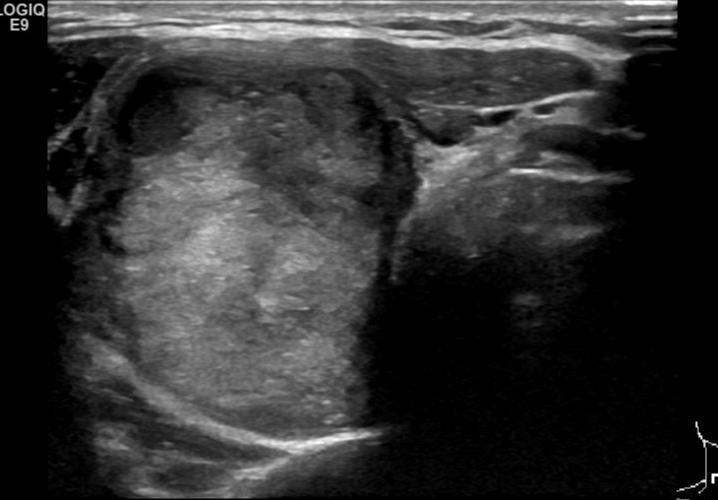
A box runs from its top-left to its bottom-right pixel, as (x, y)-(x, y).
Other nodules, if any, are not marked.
This is a B-mode ultrasound image of the thyroid gland.
A nodule lies at (75, 29)-(422, 457). It spans about half of the image width. It was malignant on biopsy.